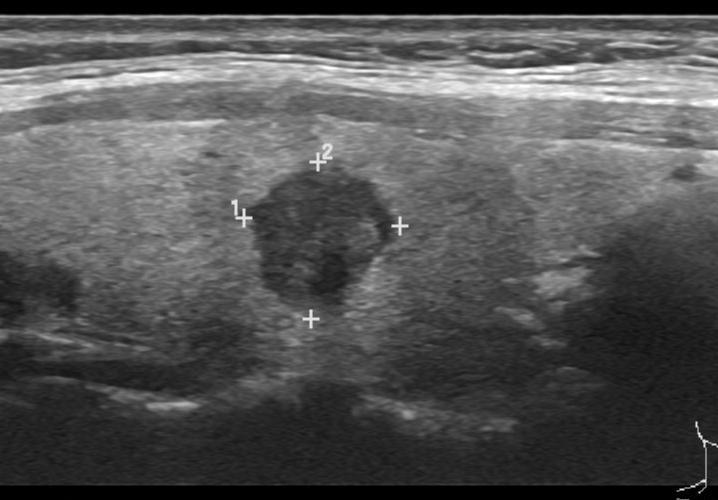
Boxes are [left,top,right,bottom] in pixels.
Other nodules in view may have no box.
Still image from a thyroid ultrasound examination.
At [247,155,389,317] there is a thyroid nodule that proved malignant on biopsy.